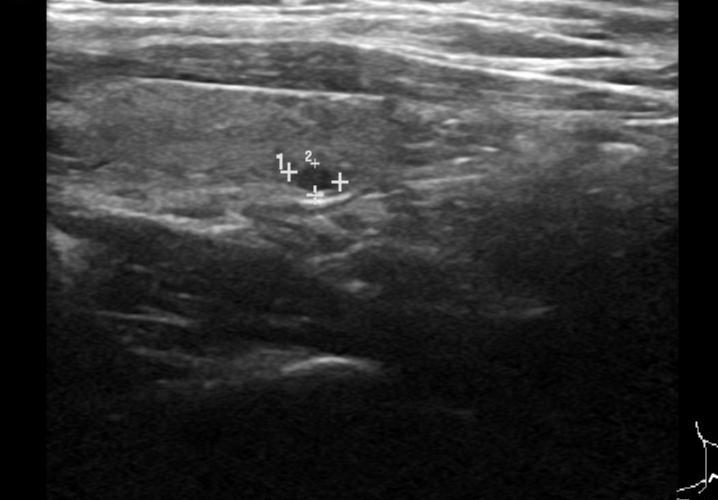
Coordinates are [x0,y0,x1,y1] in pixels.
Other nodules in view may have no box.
This is a B-mode ultrasound image of the thyroid gland.
There is a thyroid nodule at [293,164,341,192]. Benign on biopsy.